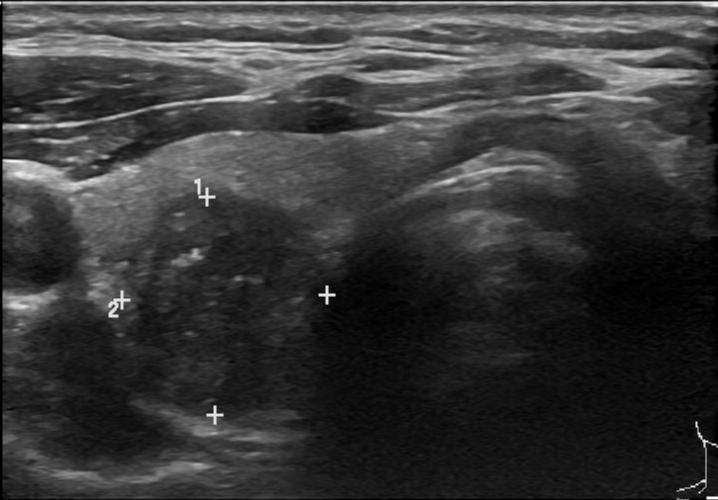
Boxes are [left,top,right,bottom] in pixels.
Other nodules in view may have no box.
This is a B-mode ultrasound image of the thyroid gland.
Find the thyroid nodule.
At [119,198,323,412].
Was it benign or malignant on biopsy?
Biopsy showed a malignant nodule.